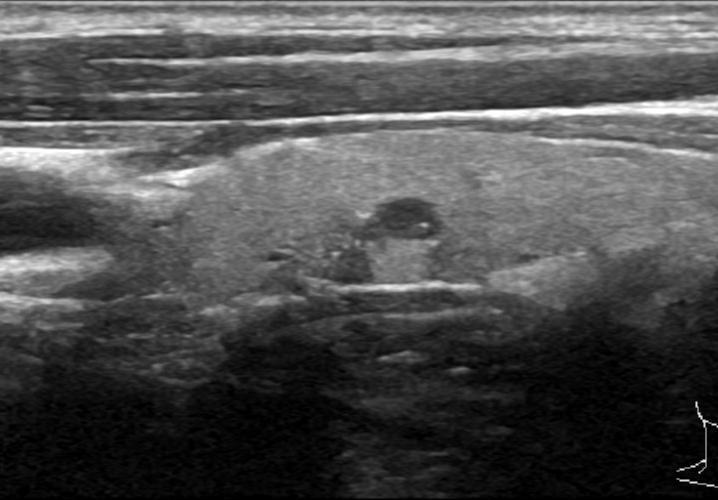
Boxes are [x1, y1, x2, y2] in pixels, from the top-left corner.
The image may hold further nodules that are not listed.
Thyroid sonogram, B-mode.
A thyroid nodule is seen at [295, 186, 456, 295]. Biopsy result: malignant.